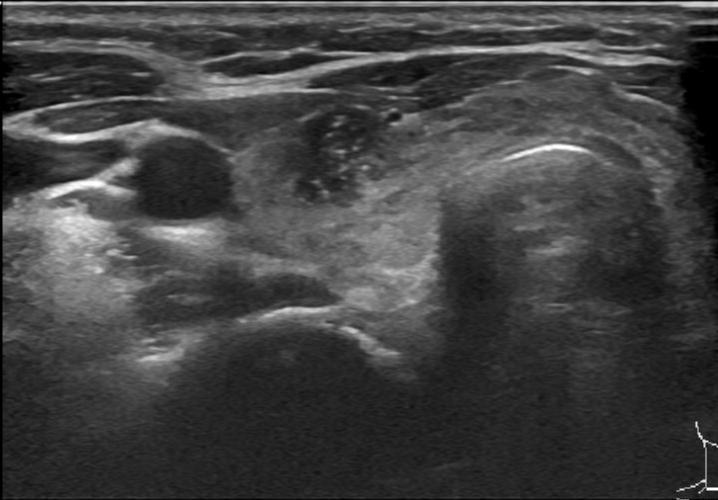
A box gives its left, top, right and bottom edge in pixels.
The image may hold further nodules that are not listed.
B-mode ultrasound of the thyroid.
FINDINGS
A thyroid nodule is seen at [277, 93, 400, 214].
BIOPSY
Malignant nodule.